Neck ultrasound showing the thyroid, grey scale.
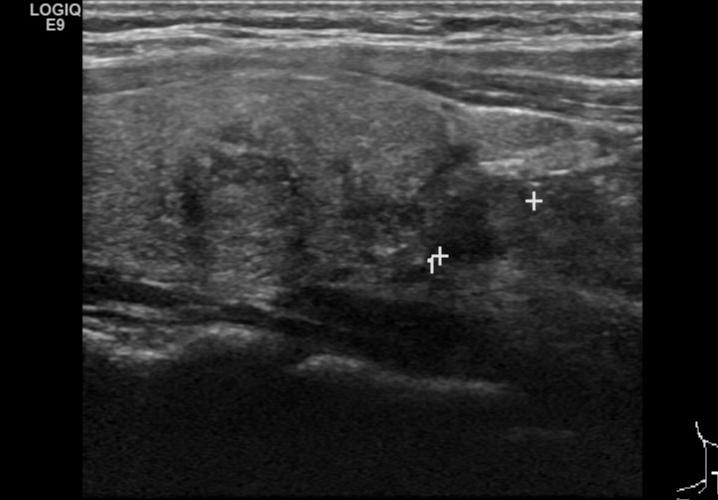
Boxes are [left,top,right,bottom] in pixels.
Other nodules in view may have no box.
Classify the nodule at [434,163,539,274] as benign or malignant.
Malignant on biopsy.